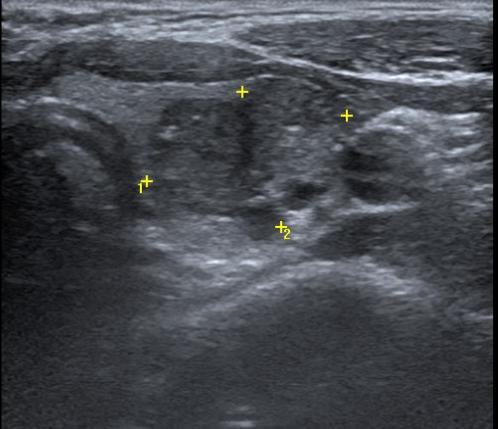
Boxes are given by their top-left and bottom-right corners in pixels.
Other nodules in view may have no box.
Neck ultrasound showing the thyroid, grey scale.
A malignant thyroid nodule, confirmed by biopsy, at (143,81) to (346,224). Its width is about two fifths of the image's.